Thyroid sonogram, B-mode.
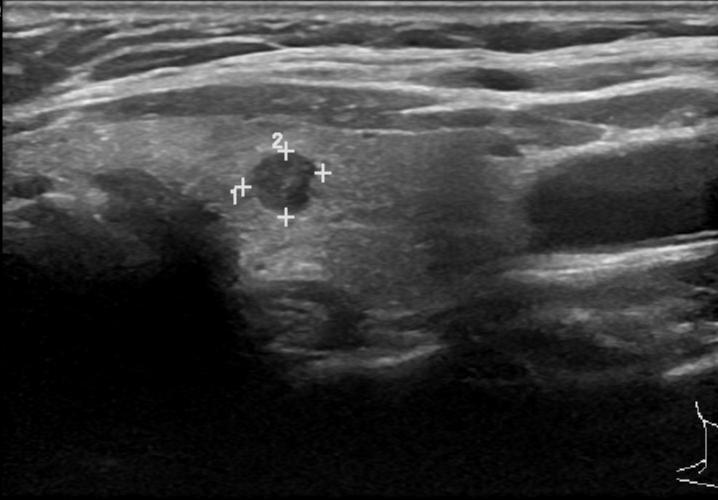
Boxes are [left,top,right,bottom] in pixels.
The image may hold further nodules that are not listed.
A malignant thyroid nodule, confirmed by biopsy, at [247,149,322,211]. Its width is about a tenth of the image's.